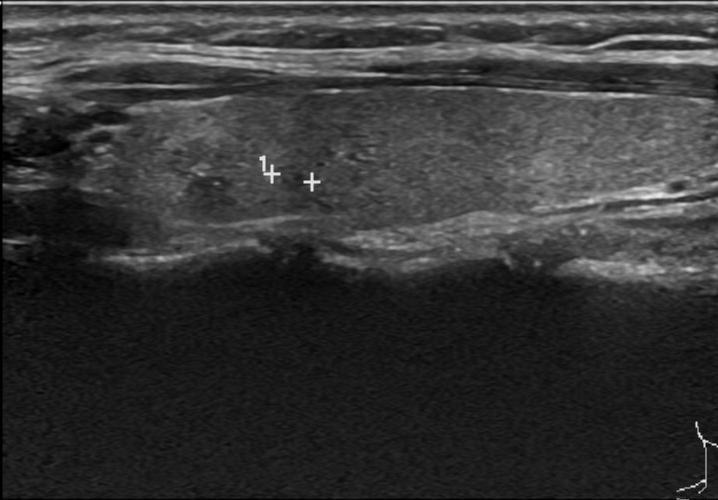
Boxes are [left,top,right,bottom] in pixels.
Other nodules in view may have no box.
This is a B-mode ultrasound image of the thyroid gland.
The nodule is at [280,158,311,188]. Biopsy result: benign.